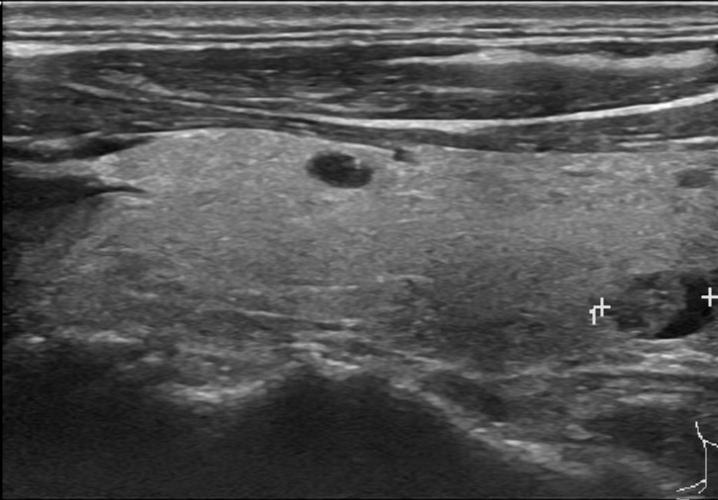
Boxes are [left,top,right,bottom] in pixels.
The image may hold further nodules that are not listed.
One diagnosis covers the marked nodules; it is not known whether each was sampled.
Still image from a thyroid ultrasound examination.
Finding: Two nodules are marked, from left to right: [294,143,385,193]; [607,262,709,347].
Outcome: Benign, recorded for the image as a whole.